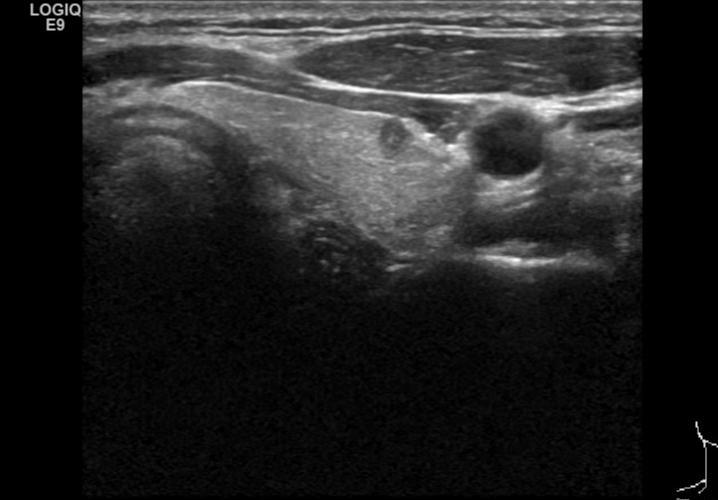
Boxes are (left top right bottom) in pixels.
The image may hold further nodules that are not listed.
Neck ultrasound showing the thyroid, grey scale.
FINDINGS
A nodule lies at (366 111 417 163).
BIOPSY
Malignant nodule.